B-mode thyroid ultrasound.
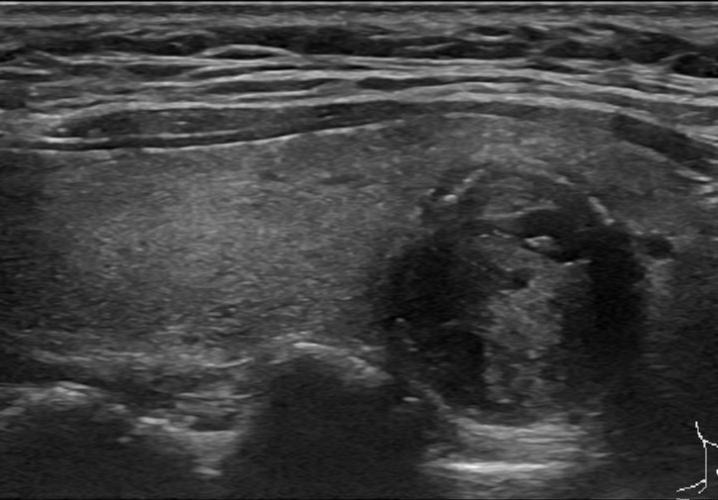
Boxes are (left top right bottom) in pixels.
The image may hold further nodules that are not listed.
Thyroid nodule at (377 139 658 425). It spans about two fifths of the image width. Biopsy showed it to be malignant.